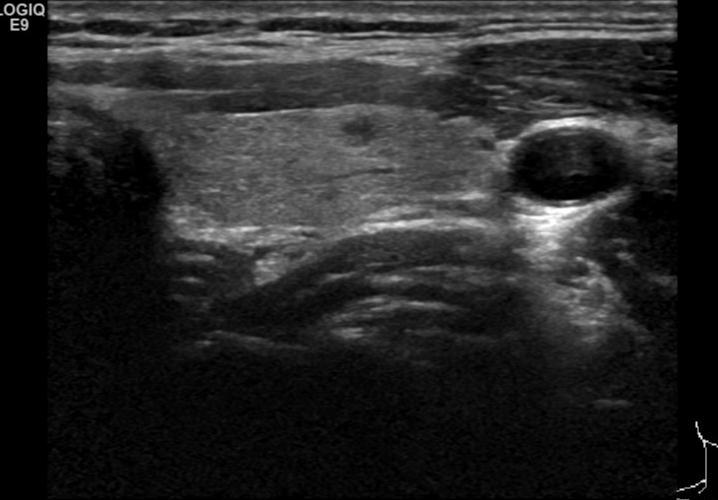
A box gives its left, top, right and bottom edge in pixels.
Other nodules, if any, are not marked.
Ultrasound of the thyroid gland, two-dimensional grey-scale view.
Location: [330, 110, 390, 151]
Pathology: benign